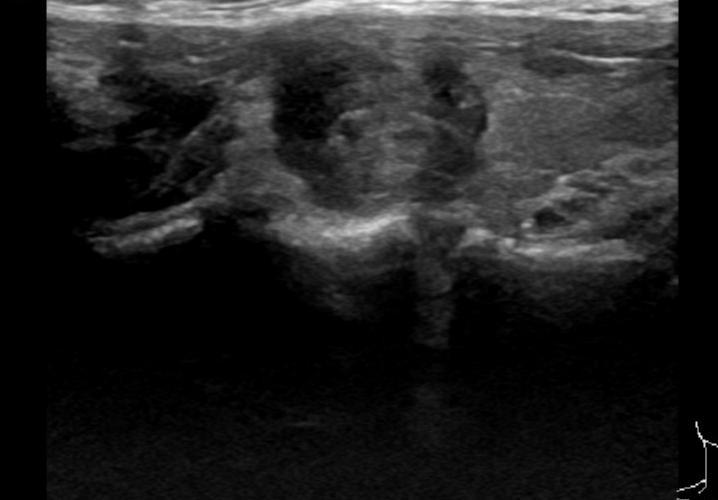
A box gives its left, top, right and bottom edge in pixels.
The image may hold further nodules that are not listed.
B-mode thyroid ultrasound.
nodule box: [257, 26, 505, 222]
biopsy: malignant